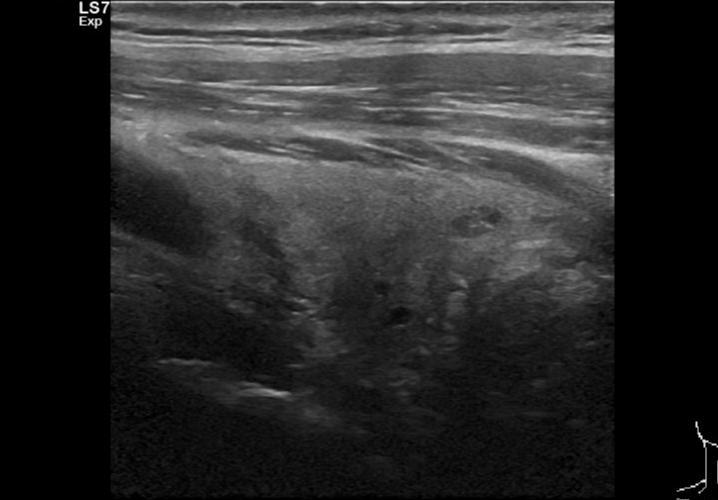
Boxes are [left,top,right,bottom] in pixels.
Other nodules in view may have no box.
This is a B-mode ultrasound image of the thyroid gland.
{"nodules": [{"box": [448,201,512,245]}], "biopsy": "benign"}